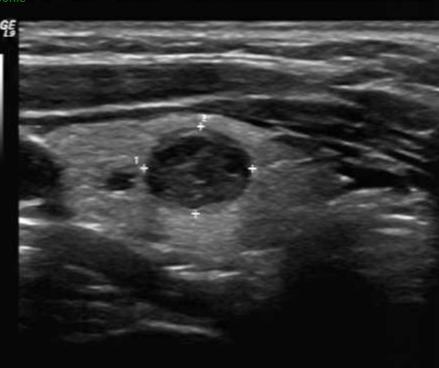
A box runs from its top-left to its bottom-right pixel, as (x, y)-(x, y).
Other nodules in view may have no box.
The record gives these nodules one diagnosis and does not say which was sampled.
B-mode thyroid ultrasound.
Two nodules, left to right, at (98, 163)-(134, 198); (145, 124)-(253, 213). Recorded diagnosis for the nodules together: benign.